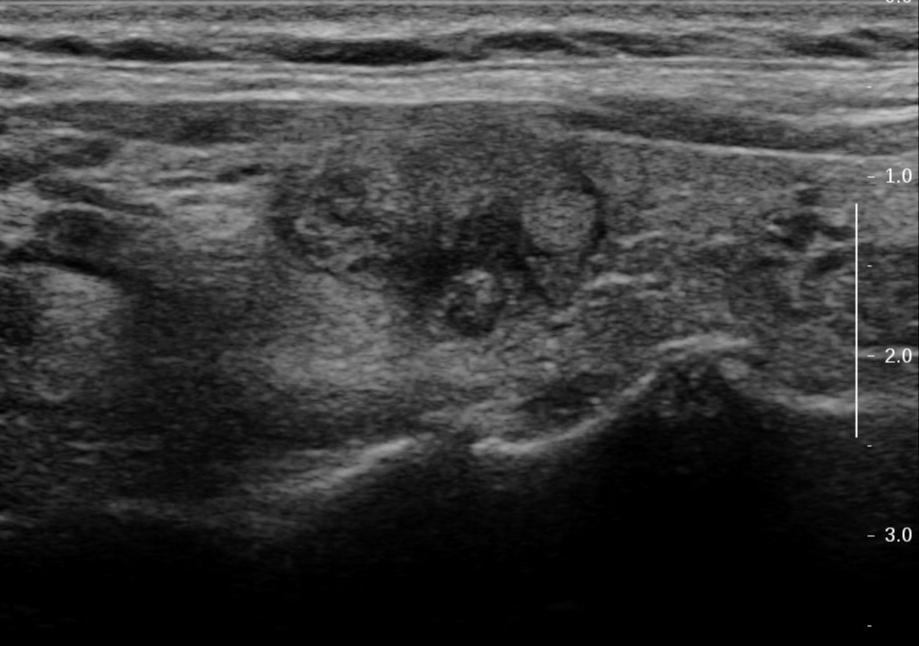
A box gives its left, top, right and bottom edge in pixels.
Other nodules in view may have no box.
Ultrasound of the thyroid gland, two-dimensional grey-scale view.
At [264, 103, 608, 367] there is a thyroid nodule that proved malignant on biopsy.